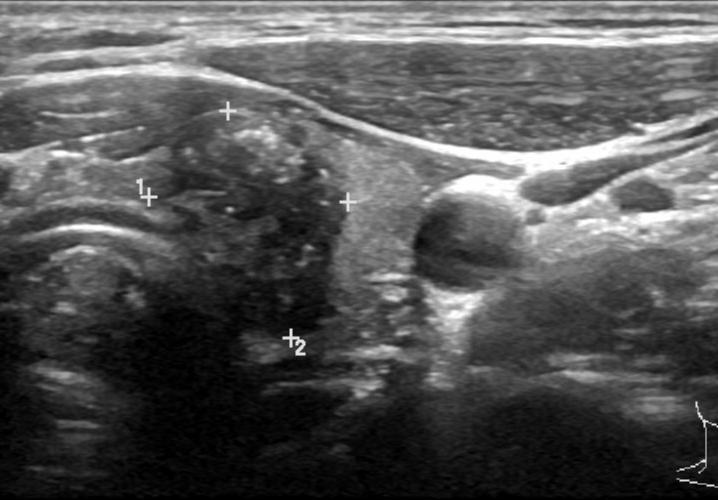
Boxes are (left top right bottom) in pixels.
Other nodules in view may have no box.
This is a B-mode ultrasound image of the thyroid gland.
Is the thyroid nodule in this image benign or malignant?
Malignant.
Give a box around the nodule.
(159 110 343 331)